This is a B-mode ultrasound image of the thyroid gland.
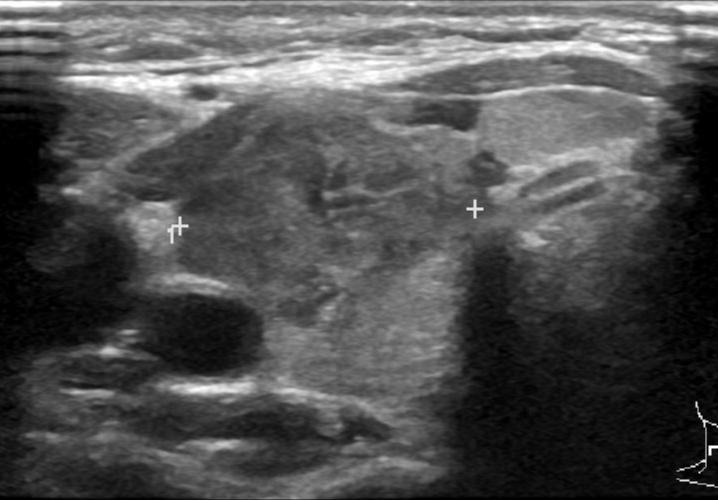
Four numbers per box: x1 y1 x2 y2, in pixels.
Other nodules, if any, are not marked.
Ultrasound: A nodule lies at (168 85 486 303).
Biopsy: Malignant.